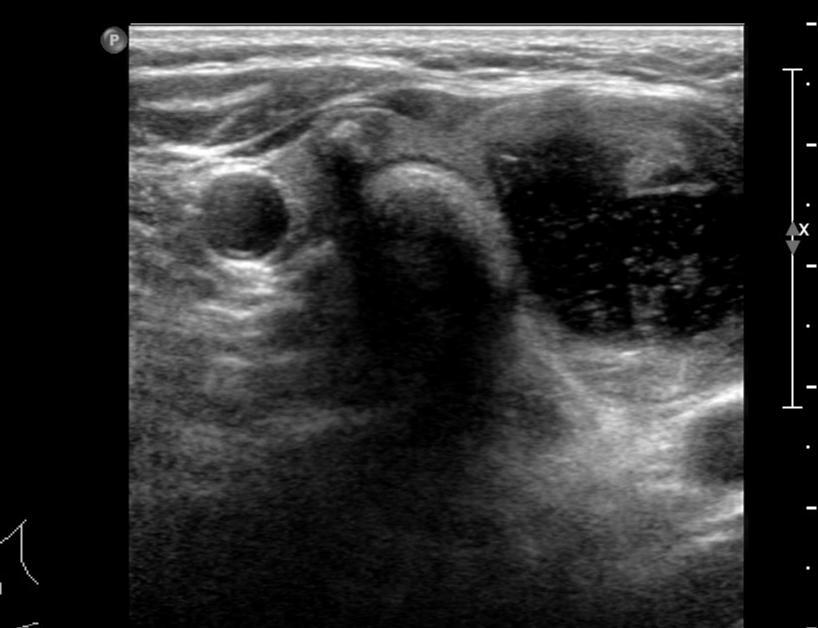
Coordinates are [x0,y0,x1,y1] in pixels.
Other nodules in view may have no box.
Ultrasound of the thyroid gland, two-dimensional grey-scale view.
A thyroid nodule is seen at [468,96,741,411]. It spans about a third of the image width. Biopsy result: benign.